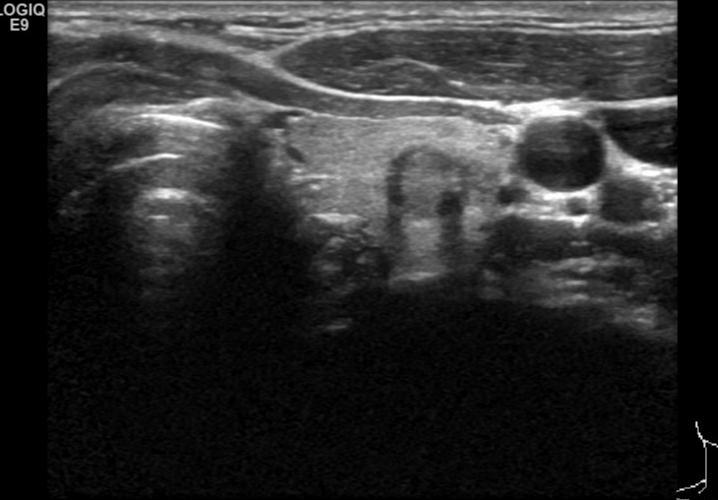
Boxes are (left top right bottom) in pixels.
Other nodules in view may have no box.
Thyroid sonogram, B-mode.
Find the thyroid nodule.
At (382 140 494 227).
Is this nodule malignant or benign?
Biopsy showed a malignant nodule.